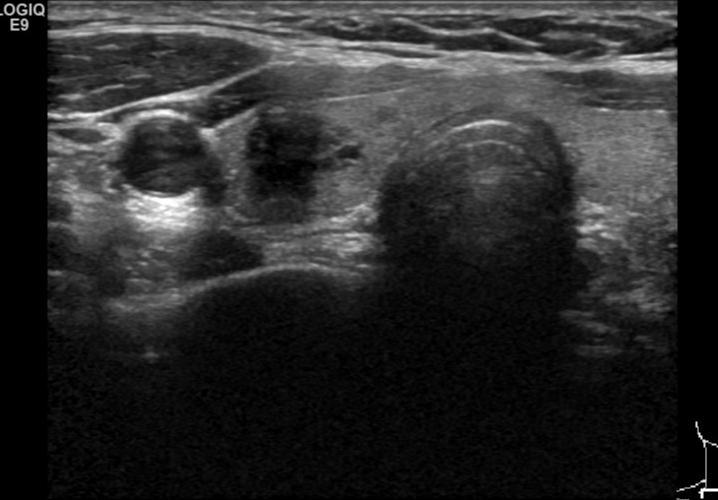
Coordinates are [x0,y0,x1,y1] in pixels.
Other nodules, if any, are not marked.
Ultrasound of the thyroid gland, two-dimensional grey-scale view.
At [233,103,378,227] there is a thyroid nodule that proved malignant on biopsy.